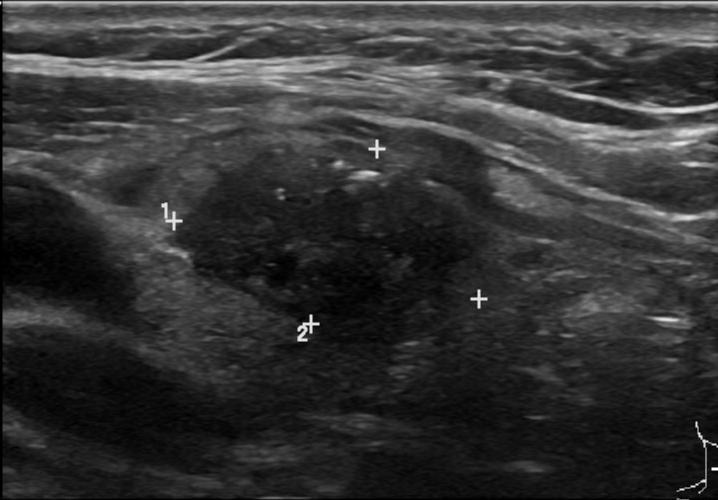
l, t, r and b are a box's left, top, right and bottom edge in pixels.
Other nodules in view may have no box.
B-mode ultrasound of the thyroid.
A nodule lies at (l=183, t=129, r=501, b=356). Biopsy result: malignant.